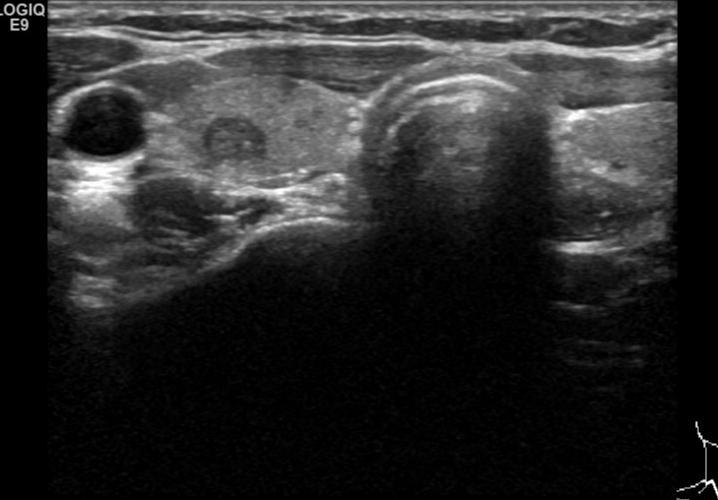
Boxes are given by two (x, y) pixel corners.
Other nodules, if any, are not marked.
Still image from a thyroid ultrasound examination.
The nodule is at (195, 105)-(274, 167). Biopsy confirmed a malignant nodule.